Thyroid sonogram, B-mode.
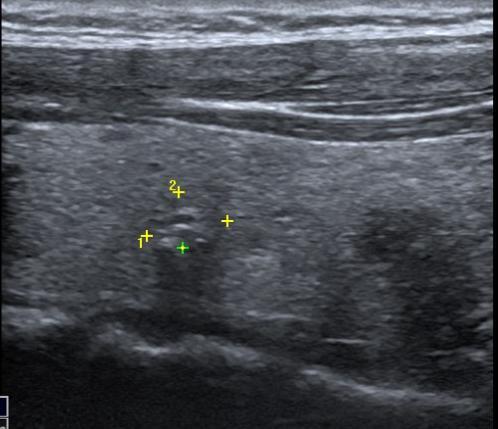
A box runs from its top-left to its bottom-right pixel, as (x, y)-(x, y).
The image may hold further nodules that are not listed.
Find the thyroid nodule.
The nodule is at (148, 196)-(213, 242).
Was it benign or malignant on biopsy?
Biopsy showed a benign nodule.